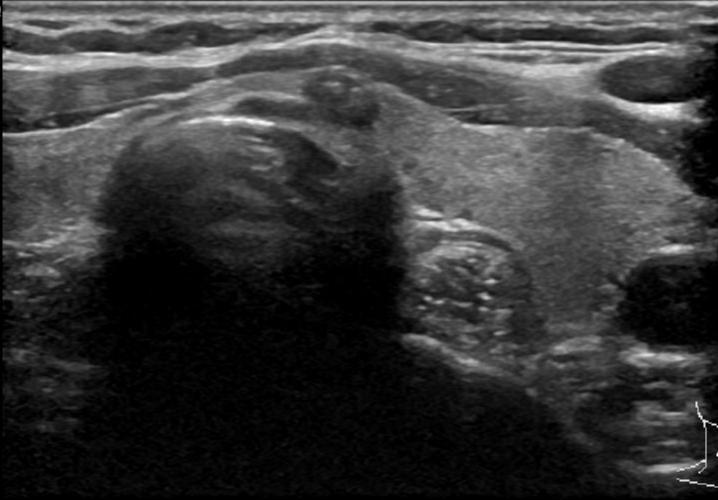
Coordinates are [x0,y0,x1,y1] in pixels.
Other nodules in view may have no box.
Grey-scale thyroid ultrasound image.
Biopsy-proven malignant nodule at [293,59,386,134].